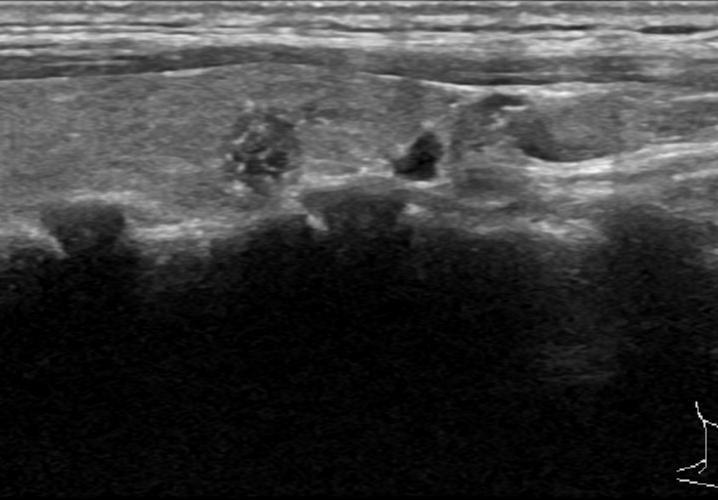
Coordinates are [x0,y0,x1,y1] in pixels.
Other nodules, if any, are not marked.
Ultrasound of the thyroid gland, two-dimensional grey-scale view.
{"nodules": [{"box": [214,99,309,213]}], "biopsy": "malignant"}